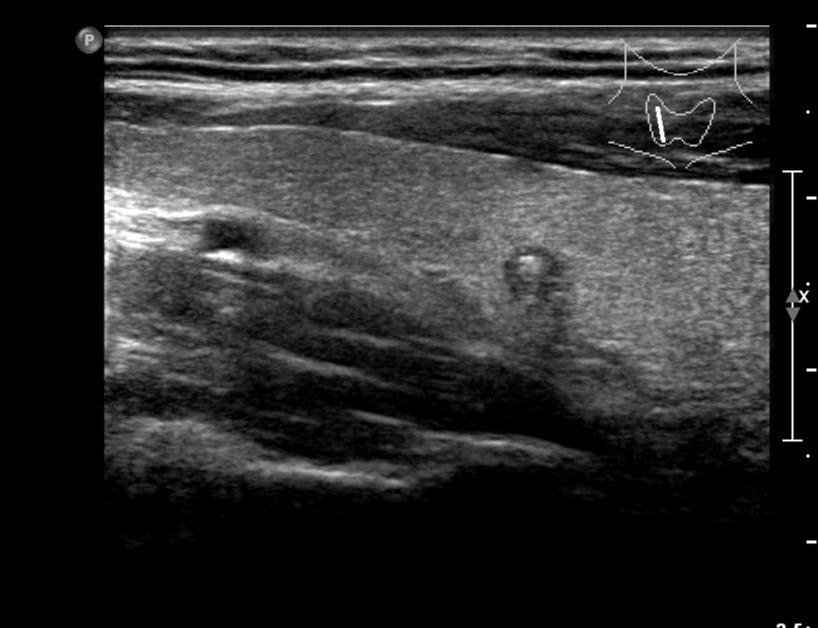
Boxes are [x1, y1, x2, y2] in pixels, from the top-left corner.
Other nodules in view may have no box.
Thyroid sonogram, B-mode.
{"nodules": [{"box": [507, 245, 565, 309]}], "biopsy": "malignant"}